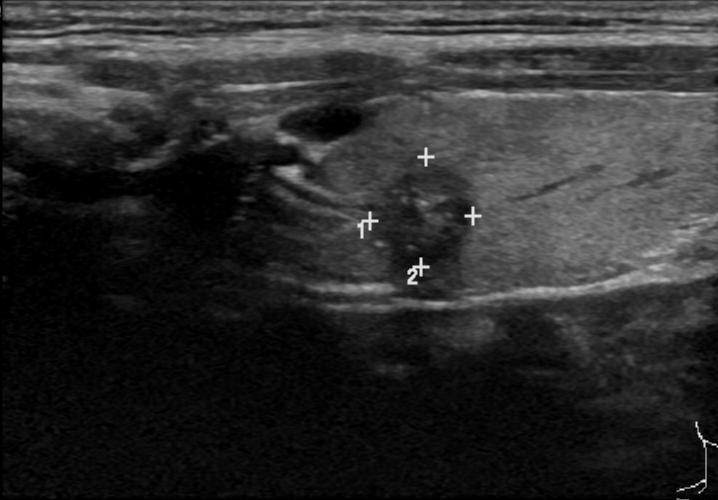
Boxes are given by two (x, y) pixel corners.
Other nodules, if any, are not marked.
Ultrasound of the thyroid gland, two-dimensional grey-scale view.
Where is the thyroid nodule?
(369, 160)-(469, 268)
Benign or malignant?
Biopsy showed a malignant nodule.